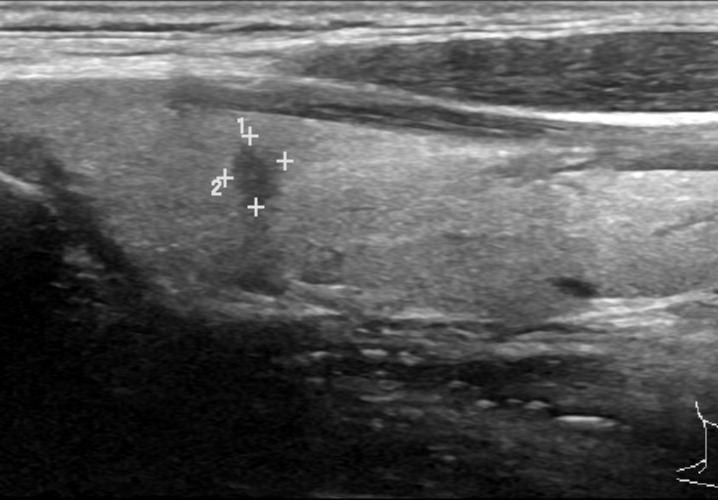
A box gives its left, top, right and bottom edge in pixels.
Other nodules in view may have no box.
This is a B-mode ultrasound image of the thyroid gland.
Thyroid nodule at [228, 138, 277, 200]. Biopsy showed it to be malignant.